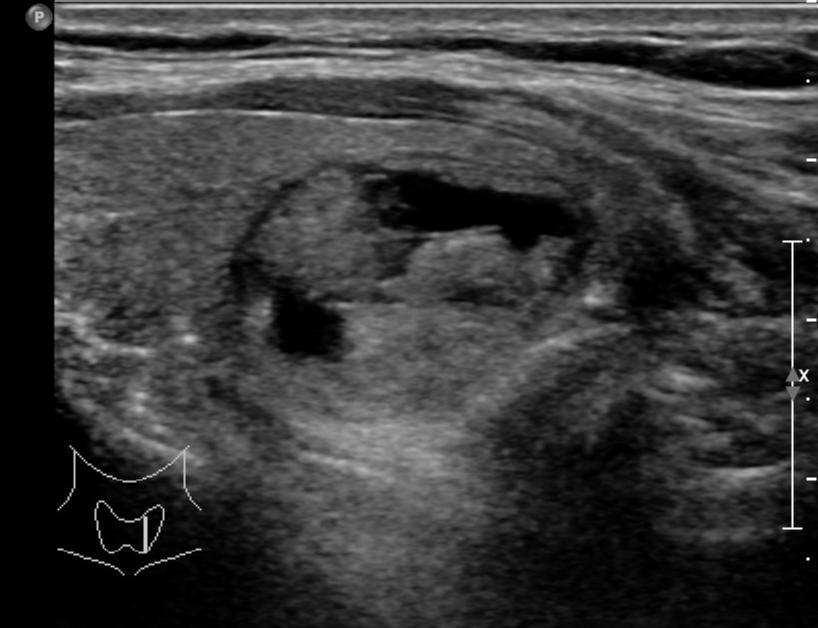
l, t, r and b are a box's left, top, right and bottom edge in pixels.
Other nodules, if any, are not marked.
This is a B-mode ultrasound image of the thyroid gland.
Benign nodule (biopsy-confirmed): (l=211, t=126, r=608, b=413). It spans about half of the image width.